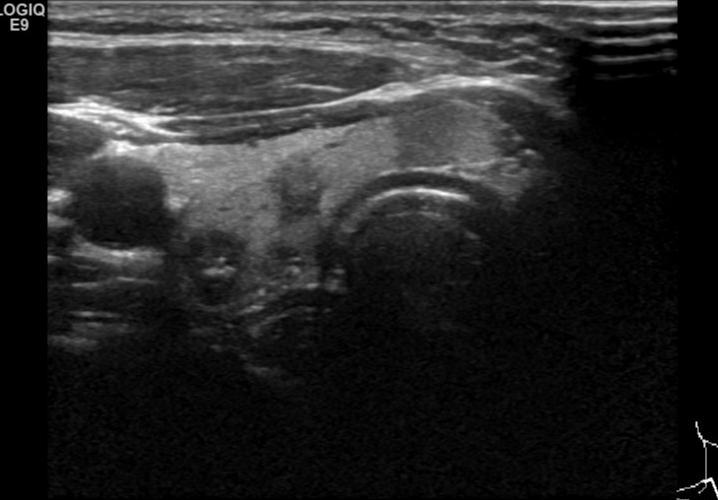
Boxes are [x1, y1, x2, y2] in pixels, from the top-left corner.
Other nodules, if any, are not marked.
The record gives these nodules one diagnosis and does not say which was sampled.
Neck ultrasound showing the thyroid, grey scale.
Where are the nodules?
[179, 217, 255, 299]; [262, 145, 328, 227] (left to right).
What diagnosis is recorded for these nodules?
Recorded diagnosis for the nodules together: malignant.